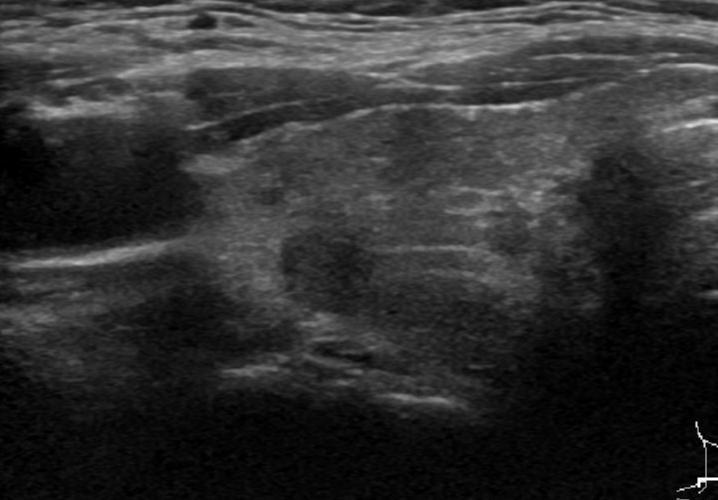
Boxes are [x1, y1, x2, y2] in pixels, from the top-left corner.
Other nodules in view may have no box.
Neck ultrasound showing the thyroid, grey scale.
There is a thyroid nodule at [271, 218, 374, 321]. Biopsy confirmed a malignant nodule.